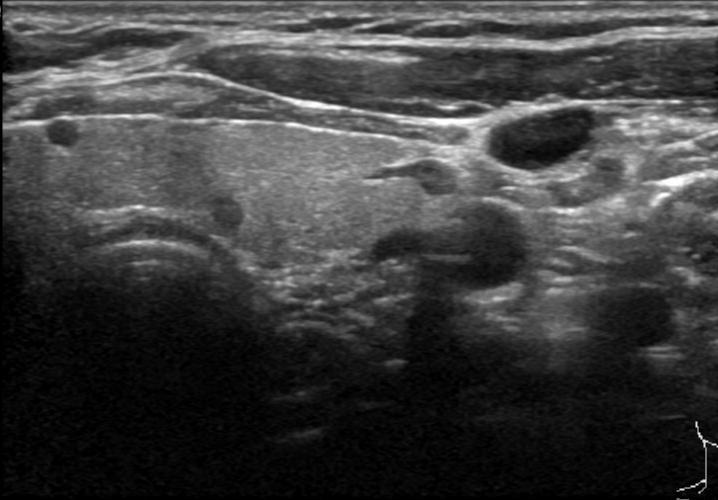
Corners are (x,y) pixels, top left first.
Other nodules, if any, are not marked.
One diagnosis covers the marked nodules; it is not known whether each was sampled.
B-mode ultrasound of the thyroid.
Location 1: (35,113) to (82,151)
Location 2: (203,191) to (248,230)
Diagnosis: benign (for the image as a whole)